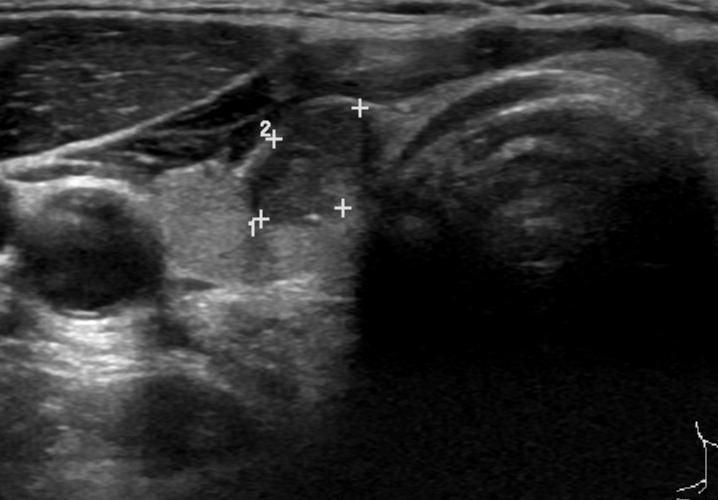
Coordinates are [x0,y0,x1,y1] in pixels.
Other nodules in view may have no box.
Neck ultrasound showing the thyroid, grey scale.
Findings: Thyroid nodule at [239,91,396,240]. Its width is about a fifth of the image's.
Pathology: Malignant nodule.